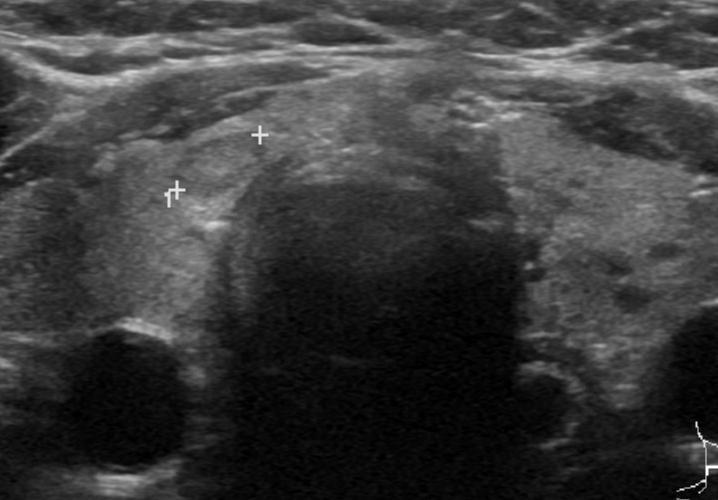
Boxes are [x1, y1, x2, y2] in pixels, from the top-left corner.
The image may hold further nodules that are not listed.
Still image from a thyroid ultrasound examination.
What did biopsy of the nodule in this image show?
Biopsy showed a benign nodule.
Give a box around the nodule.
The nodule is at [171, 131, 268, 204].